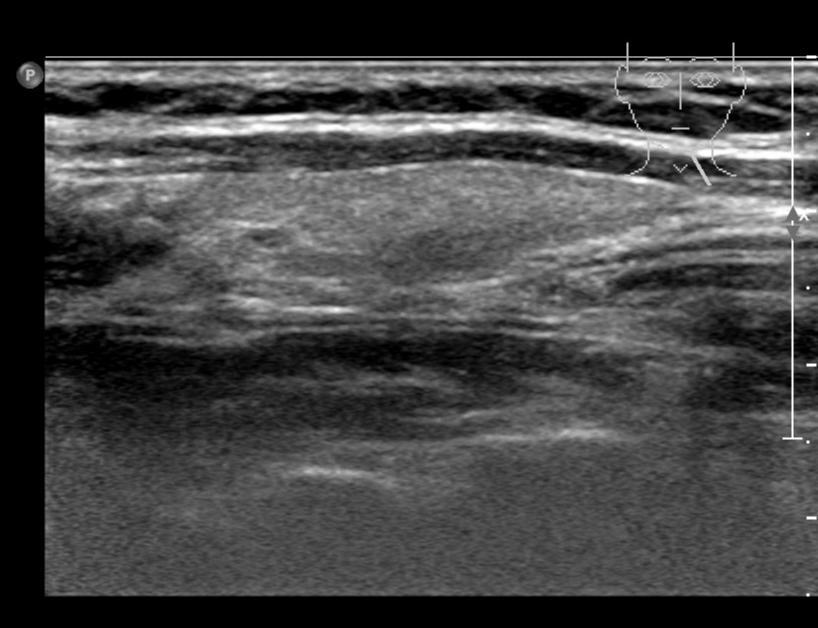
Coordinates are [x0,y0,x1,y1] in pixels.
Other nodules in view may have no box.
Grey-scale thyroid ultrasound image.
Nodule: [235,217,303,265]
Biopsy result: benign